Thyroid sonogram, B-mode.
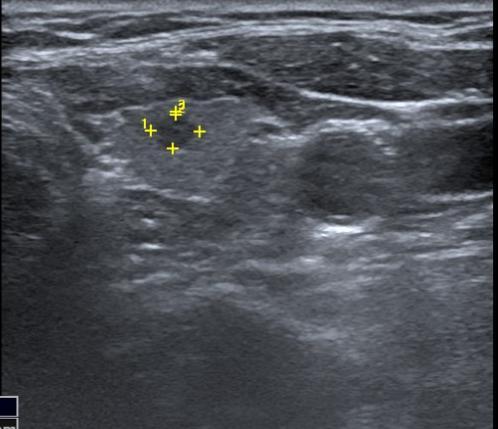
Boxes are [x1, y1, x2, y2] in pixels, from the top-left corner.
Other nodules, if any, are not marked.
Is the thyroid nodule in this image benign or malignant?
Biopsy showed a malignant nodule.
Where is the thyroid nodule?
At [152, 114, 195, 148].